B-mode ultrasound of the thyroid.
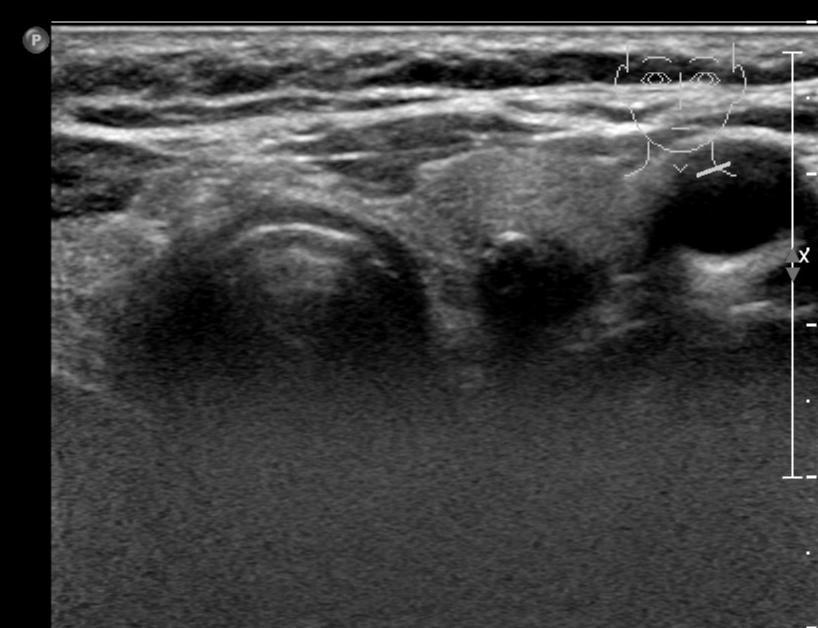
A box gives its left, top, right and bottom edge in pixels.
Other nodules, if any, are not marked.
Ultrasound: A nodule lies at [468, 218, 597, 335].
Biopsy: Malignant.